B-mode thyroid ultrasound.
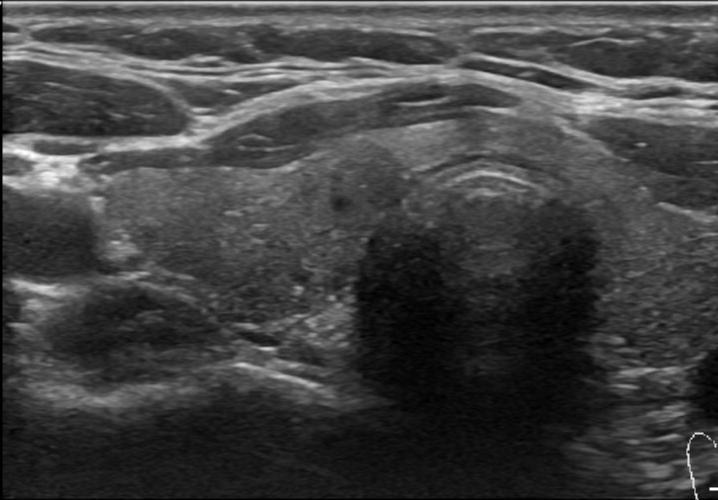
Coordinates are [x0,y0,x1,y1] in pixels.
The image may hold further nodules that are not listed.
nodule box: [316,133,417,227]
biopsy: malignant